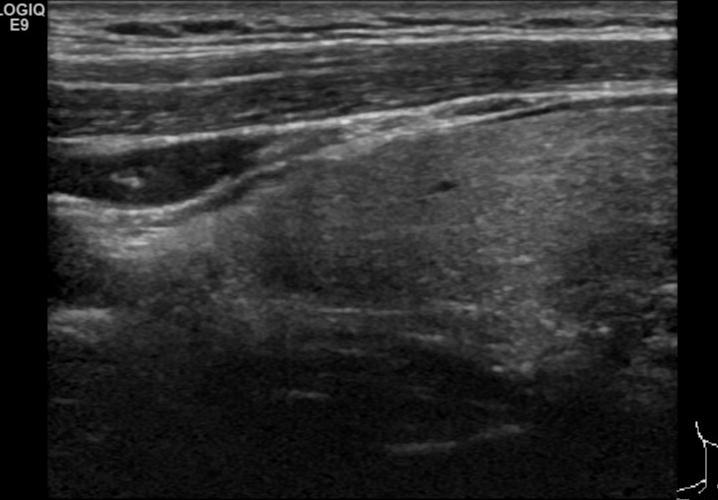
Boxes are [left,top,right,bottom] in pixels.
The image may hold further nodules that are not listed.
Grey-scale thyroid ultrasound image.
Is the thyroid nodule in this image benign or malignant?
It was benign on biopsy.
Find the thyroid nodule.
At [420,172,469,202].